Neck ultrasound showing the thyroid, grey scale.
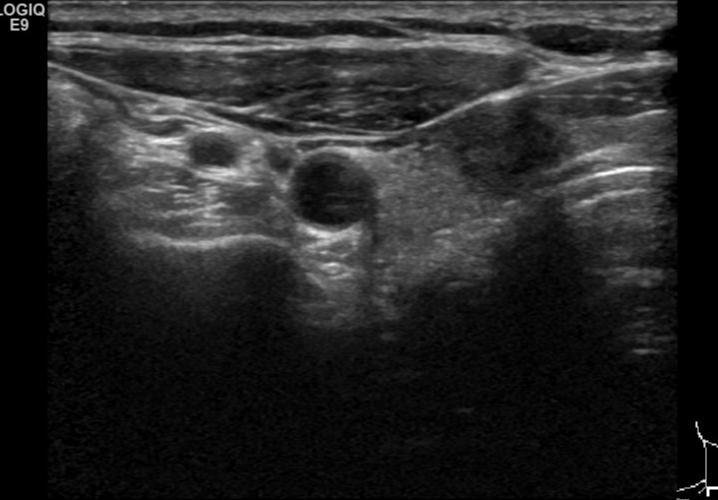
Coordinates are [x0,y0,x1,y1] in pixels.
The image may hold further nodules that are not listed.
{"nodules": [{"box": [438,84,580,196]}], "biopsy": "malignant"}